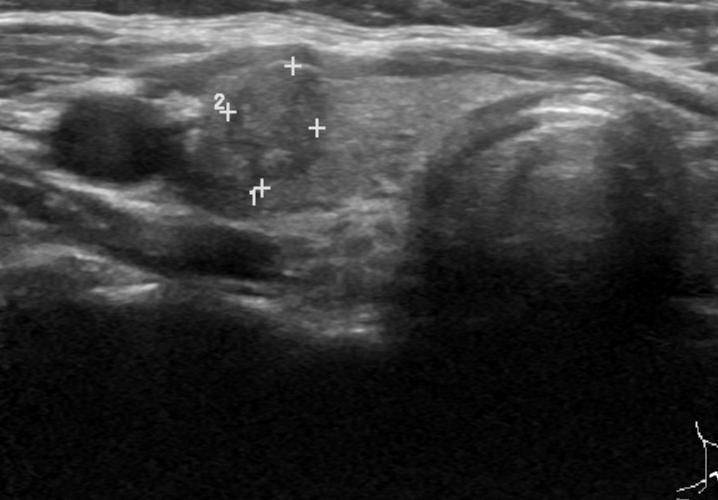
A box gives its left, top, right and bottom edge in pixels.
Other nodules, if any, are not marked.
B-mode ultrasound of the thyroid.
{"nodules": [{"box": [223, 62, 337, 186]}], "biopsy": "malignant"}